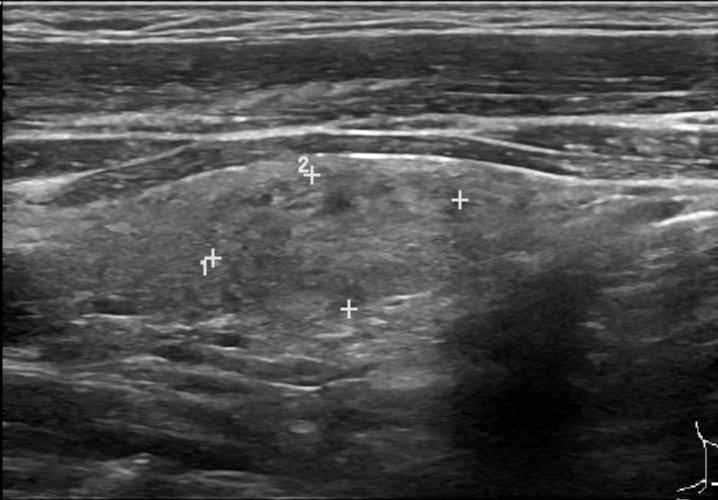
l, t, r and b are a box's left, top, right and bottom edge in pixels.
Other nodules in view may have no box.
B-mode thyroid ultrasound.
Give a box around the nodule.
The nodule is at (l=207, t=177, r=456, b=309).
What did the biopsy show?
Benign.